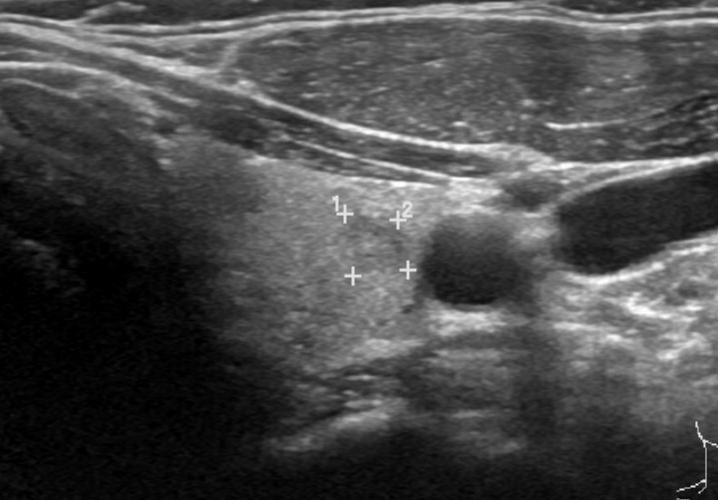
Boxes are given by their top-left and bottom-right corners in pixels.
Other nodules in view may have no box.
B-mode ultrasound of the thyroid.
There is a thyroid nodule at (340,217) to (404,269). Its width is under a tenth of the image's. The biopsy-confirmed diagnosis is benign.